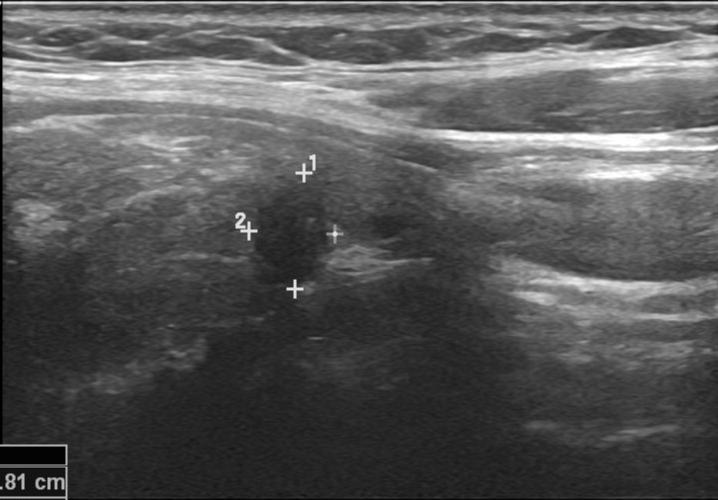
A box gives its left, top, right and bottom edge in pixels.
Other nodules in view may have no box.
Thyroid sonogram, B-mode.
Finding: Thyroid nodule at [257, 175, 332, 284]. It spans about a tenth of the image width.
Outcome: Malignant.